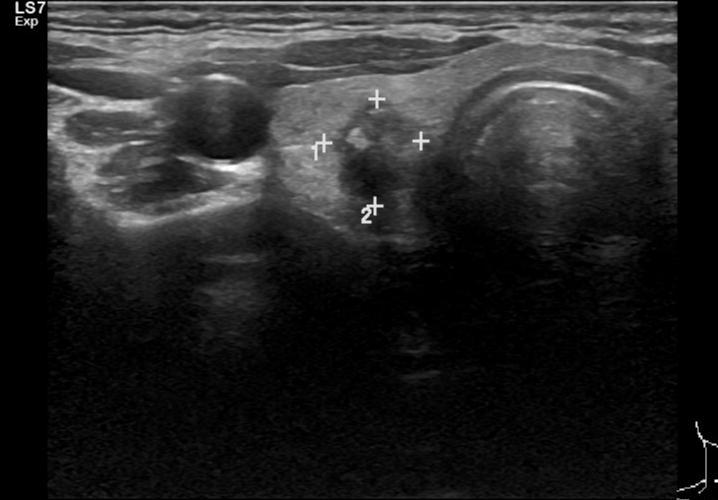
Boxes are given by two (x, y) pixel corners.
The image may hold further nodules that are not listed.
Thyroid sonogram, B-mode.
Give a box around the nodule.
At (330, 103)-(422, 195).
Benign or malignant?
Malignant on biopsy.